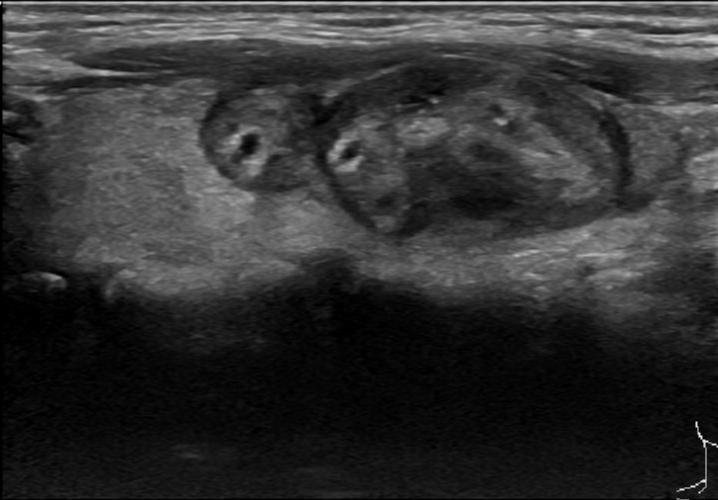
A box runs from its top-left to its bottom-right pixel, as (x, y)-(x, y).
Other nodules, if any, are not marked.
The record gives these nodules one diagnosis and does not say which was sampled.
B-mode ultrasound of the thyroid.
Nodule 1: (188, 63)-(325, 192)
Nodule 2: (311, 49)-(661, 238)
Recorded diagnosis: malignant (for the image as a whole)